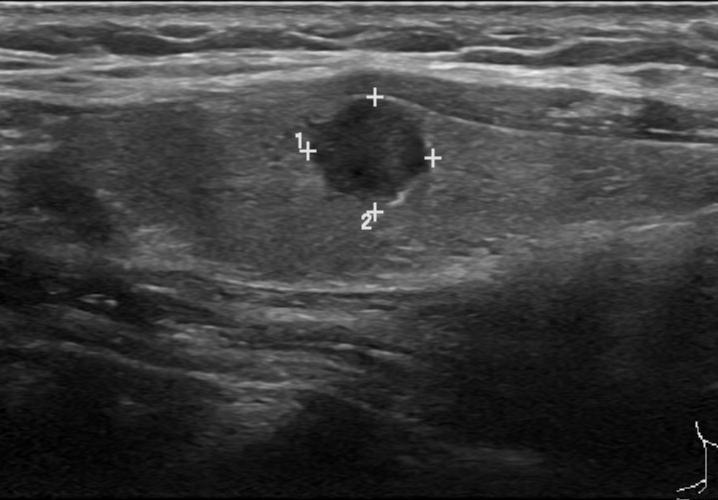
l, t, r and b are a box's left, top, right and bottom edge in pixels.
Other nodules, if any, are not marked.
Grey-scale thyroid ultrasound image.
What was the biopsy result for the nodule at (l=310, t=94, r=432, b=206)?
Malignant on biopsy.